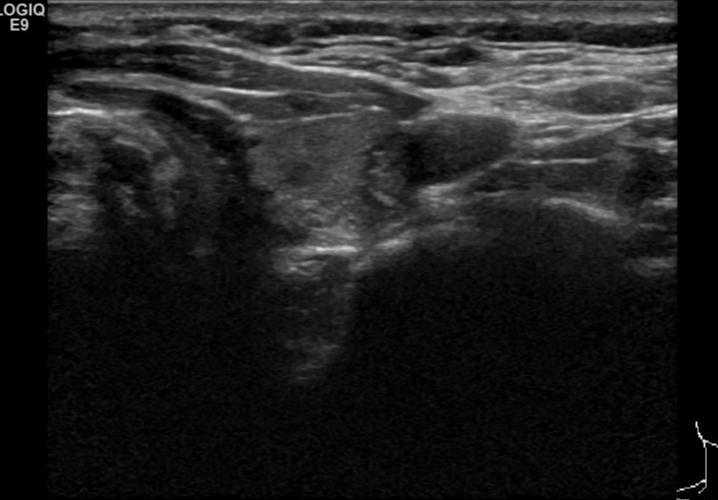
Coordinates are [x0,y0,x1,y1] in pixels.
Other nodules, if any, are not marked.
Grey-scale thyroid ultrasound image.
Biopsy-proven malignant nodule at [348,122,429,243].